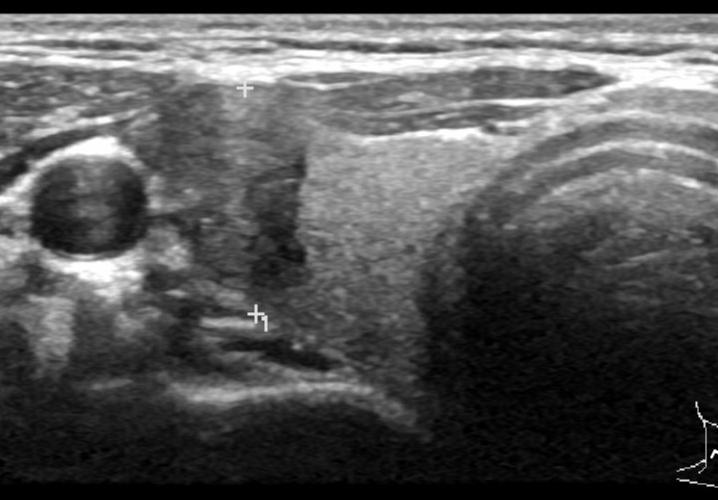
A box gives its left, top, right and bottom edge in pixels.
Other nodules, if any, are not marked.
B-mode thyroid ultrasound.
Nodule: [118, 86, 324, 308]
Biopsy result: malignant